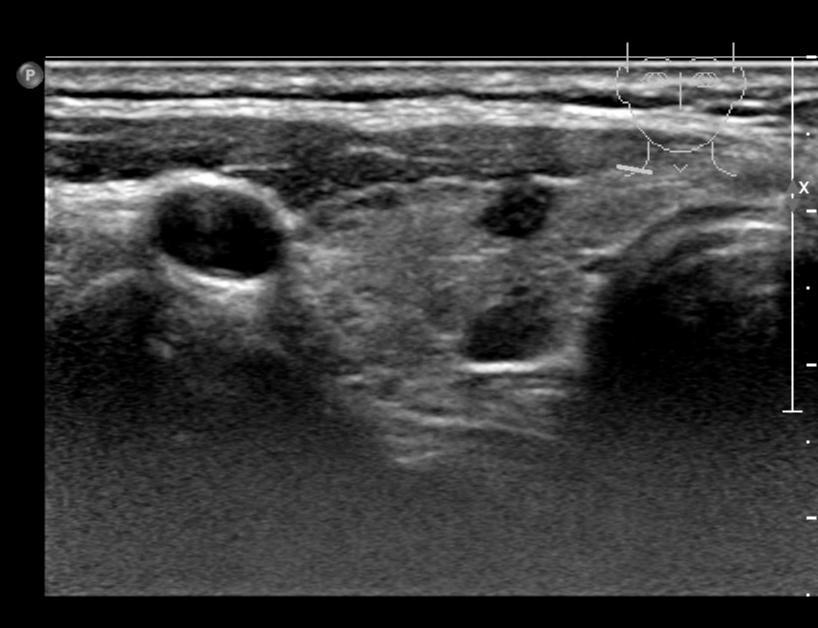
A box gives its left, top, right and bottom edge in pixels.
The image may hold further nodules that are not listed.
Still image from a thyroid ultrasound examination.
There is a thyroid nodule at [469, 173, 558, 242]. It was malignant on biopsy.